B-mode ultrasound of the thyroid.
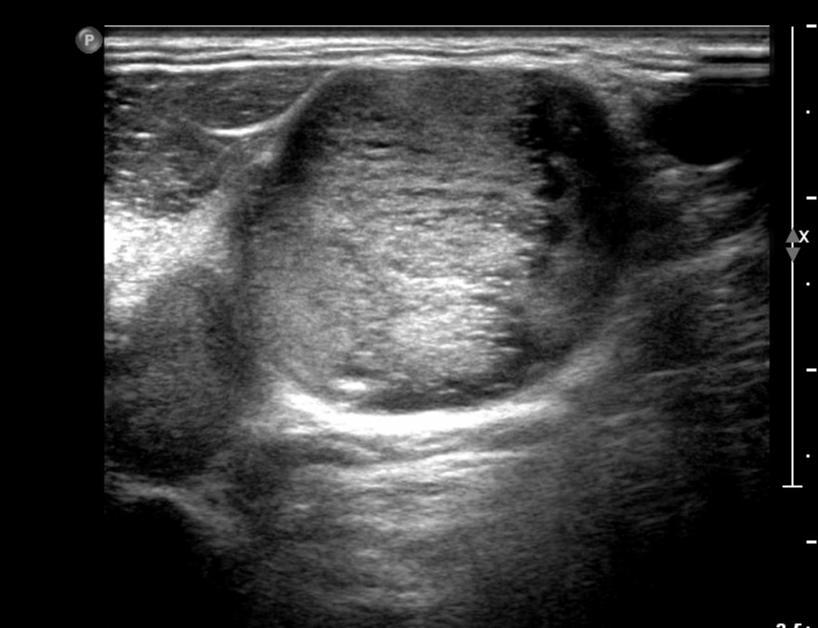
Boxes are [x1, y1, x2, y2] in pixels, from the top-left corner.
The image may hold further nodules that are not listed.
Pathology: benign
Location: [236, 59, 640, 412]